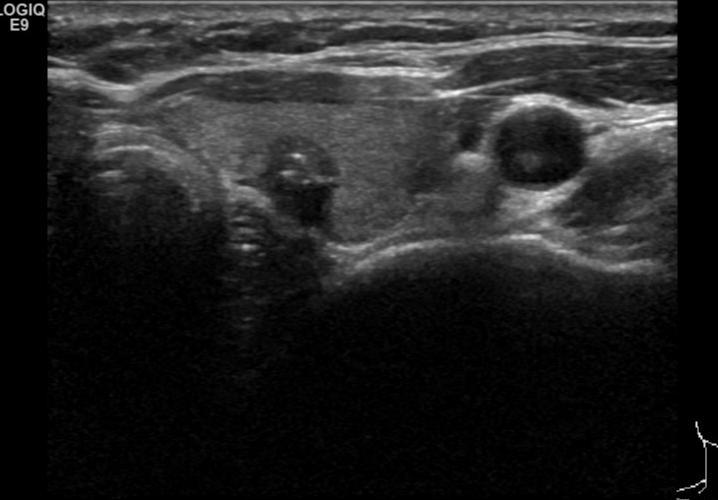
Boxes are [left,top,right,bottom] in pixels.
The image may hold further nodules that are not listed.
B-mode ultrasound of the thyroid.
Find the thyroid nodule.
The nodule is at [265,132,344,222].
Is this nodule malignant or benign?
It was malignant on biopsy.